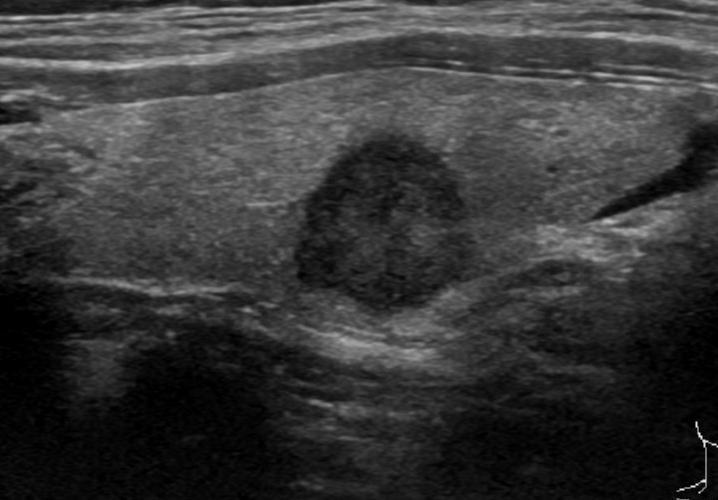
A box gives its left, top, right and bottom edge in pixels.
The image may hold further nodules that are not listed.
Still image from a thyroid ultrasound examination.
The nodule is at [278, 113, 501, 330]. Biopsy showed it to be malignant.